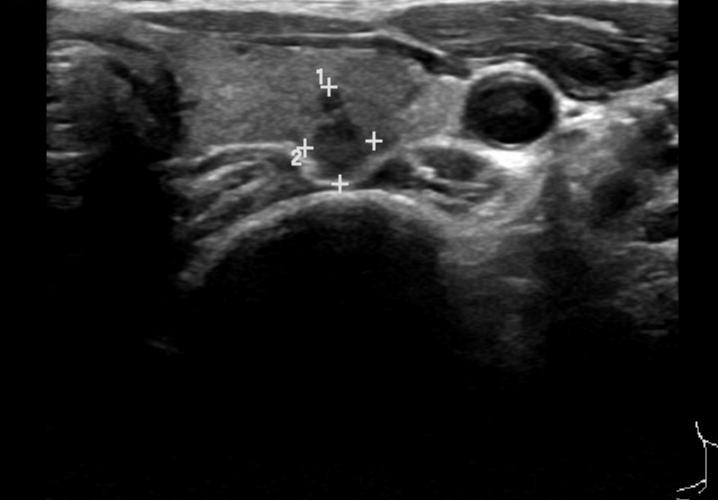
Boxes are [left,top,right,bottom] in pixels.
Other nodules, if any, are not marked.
Ultrasound of the thyroid gland, two-dimensional grey-scale view.
Location: [307,87,367,175]
Pathology: malignant